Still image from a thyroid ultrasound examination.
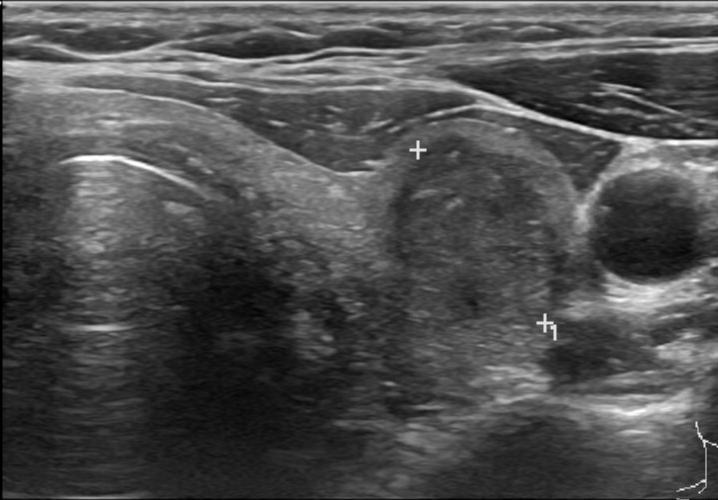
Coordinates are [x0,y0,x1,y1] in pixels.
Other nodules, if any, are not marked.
A thyroid nodule is seen at [382,142,567,353]. Malignant on biopsy.